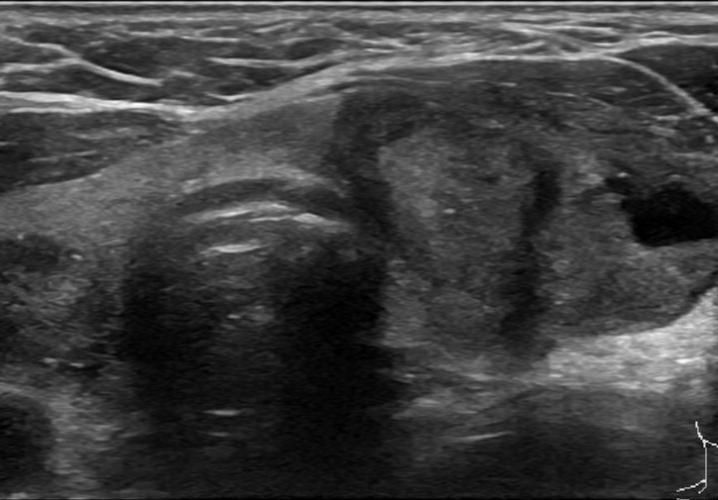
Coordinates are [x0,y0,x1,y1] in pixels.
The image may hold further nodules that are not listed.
Grey-scale thyroid ultrasound image.
A nodule lies at [333,73,718,351]. Biopsy result: malignant.